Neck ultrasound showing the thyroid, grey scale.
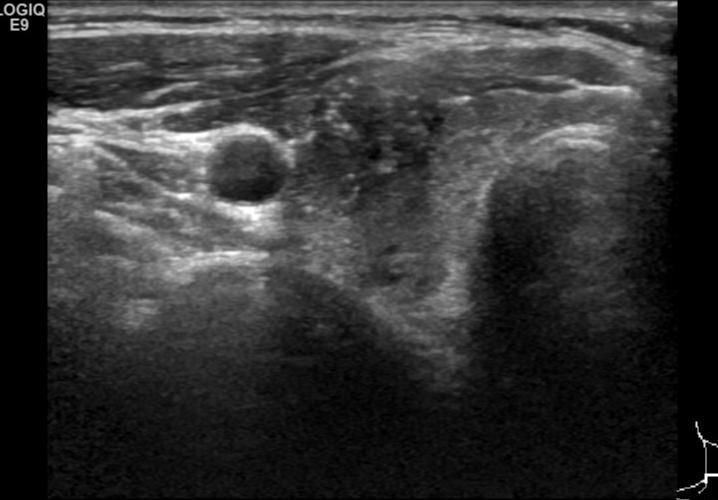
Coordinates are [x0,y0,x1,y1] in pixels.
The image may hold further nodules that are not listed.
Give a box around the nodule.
The nodule is at [299,61,457,217].
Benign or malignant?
It was malignant on biopsy.